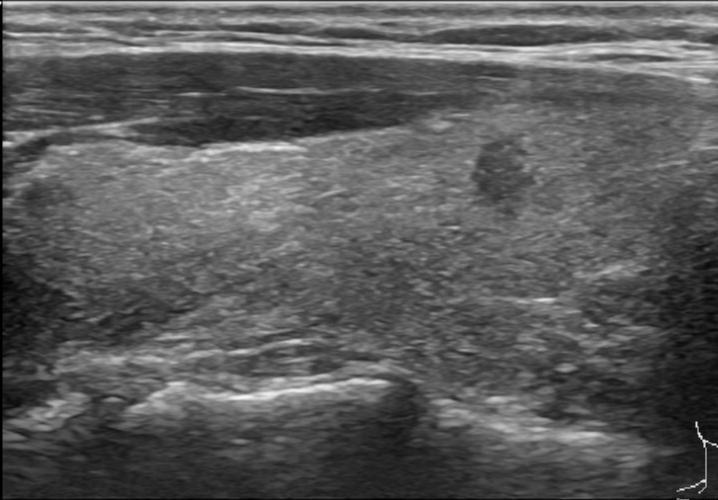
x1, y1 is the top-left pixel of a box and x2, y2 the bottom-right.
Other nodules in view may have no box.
B-mode ultrasound of the thyroid.
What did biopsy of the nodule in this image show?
Biopsy showed a malignant nodule.
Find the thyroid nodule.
The nodule is at (x1=464 y1=128 x2=542 y2=230).